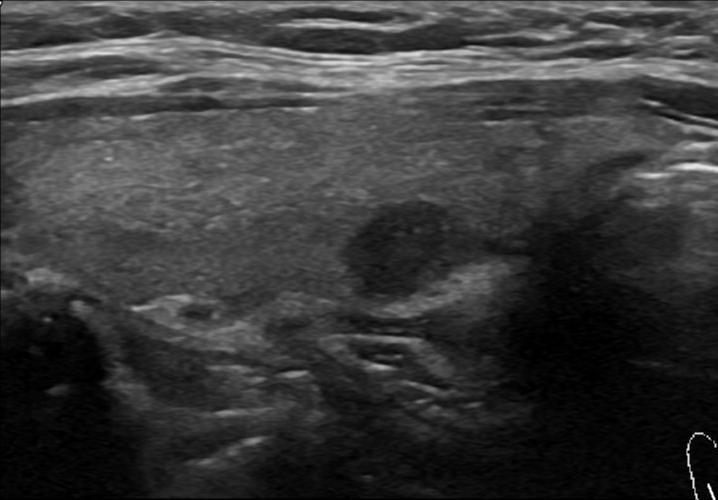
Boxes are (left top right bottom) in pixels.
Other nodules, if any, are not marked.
Still image from a thyroid ultrasound examination.
nodule box: (338 194 476 306)
biopsy: malignant